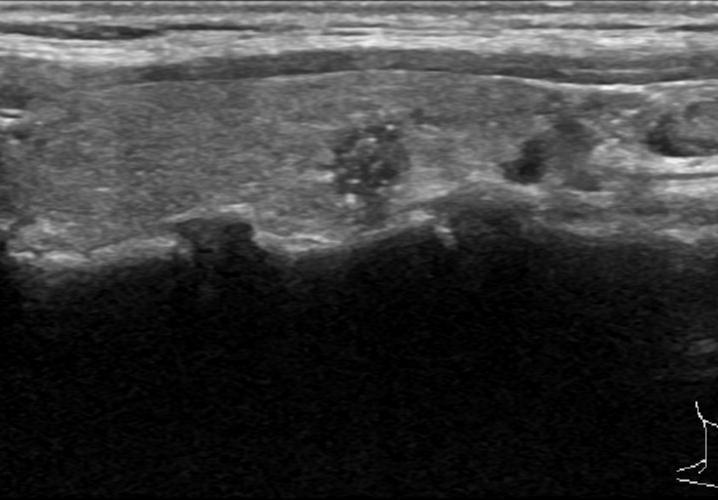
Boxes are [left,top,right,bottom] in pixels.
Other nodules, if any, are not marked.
Ultrasound of the thyroid gland, two-dimensional grey-scale view.
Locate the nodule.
At [324,113,419,228].
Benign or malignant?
Biopsy showed a malignant nodule.